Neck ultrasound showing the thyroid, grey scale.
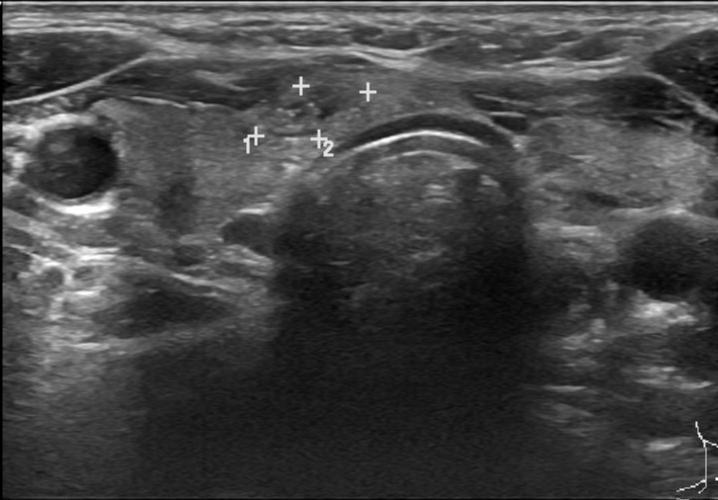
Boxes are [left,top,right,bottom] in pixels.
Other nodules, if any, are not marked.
{"nodules": [{"box": [257,87,366,135]}], "biopsy": "malignant"}